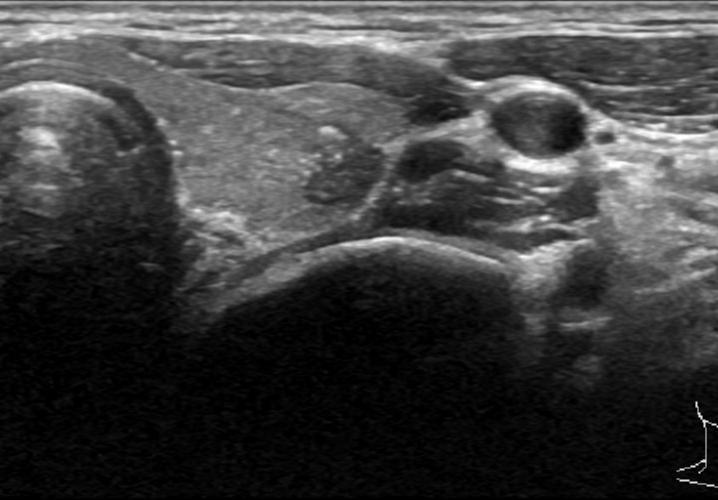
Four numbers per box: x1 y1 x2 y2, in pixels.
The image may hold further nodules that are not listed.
Thyroid sonogram, B-mode.
Findings: A nodule lies at (294 115 392 213).
Pathology: Malignant.